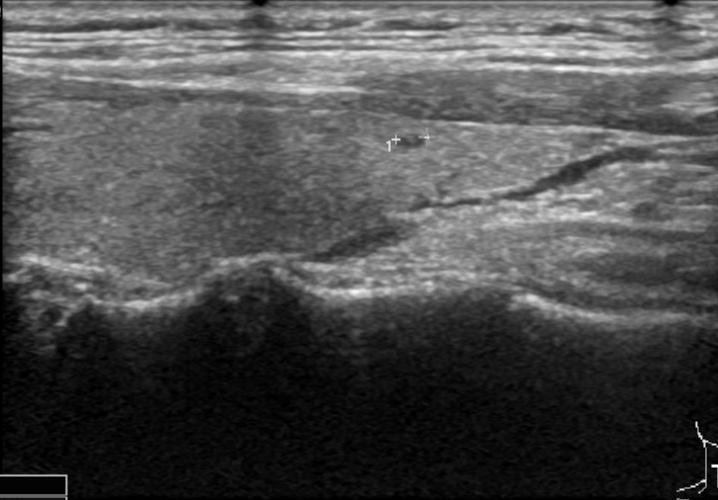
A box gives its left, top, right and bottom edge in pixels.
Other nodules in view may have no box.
Ultrasound of the thyroid gland, two-dimensional grey-scale view.
Nodule: [398, 126, 422, 155]
Biopsy result: benign